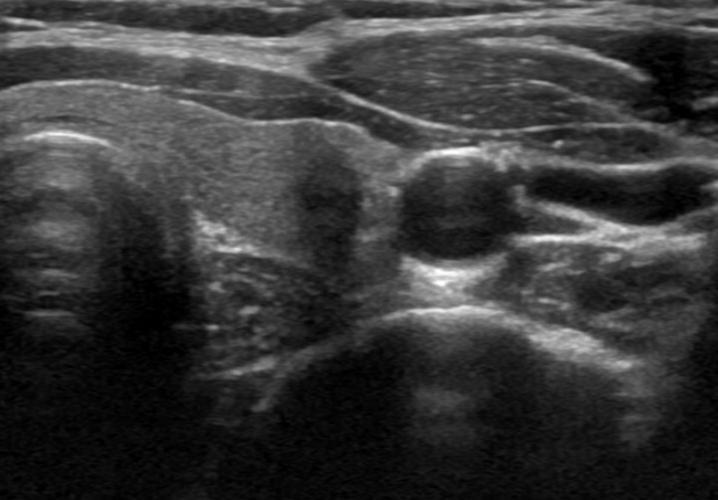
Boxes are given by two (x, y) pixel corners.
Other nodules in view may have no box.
B-mode ultrasound of the thyroid.
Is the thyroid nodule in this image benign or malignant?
Biopsy showed a malignant nodule.
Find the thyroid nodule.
(281, 143)-(365, 255)